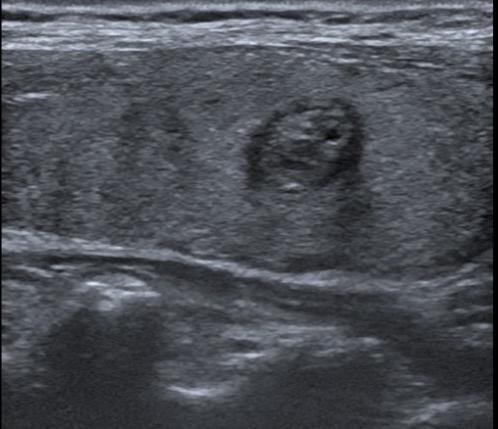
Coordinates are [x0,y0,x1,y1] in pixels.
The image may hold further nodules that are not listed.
Ultrasound of the thyroid gland, two-dimensional grey-scale view.
Thyroid nodule at [241,88,364,192]. Biopsy confirmed a benign nodule.